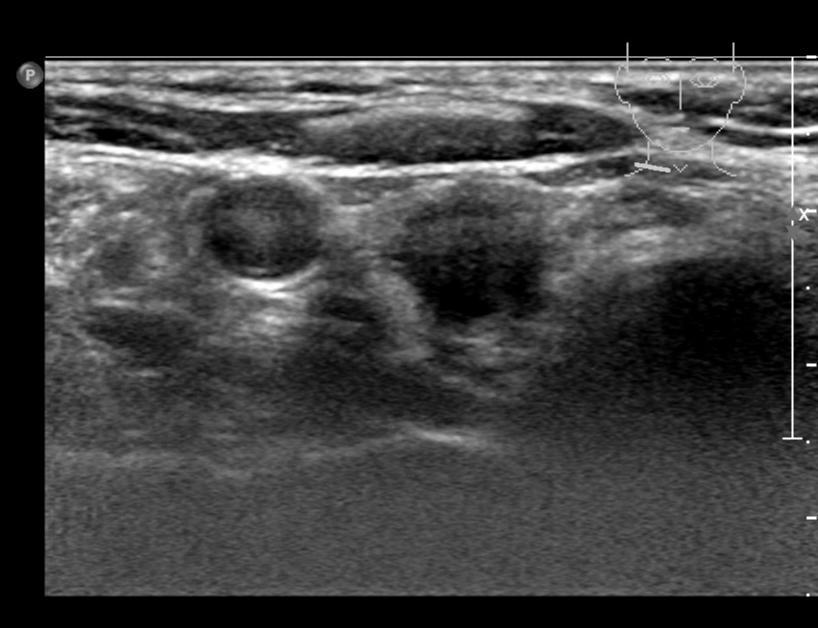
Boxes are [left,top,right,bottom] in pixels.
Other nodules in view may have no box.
B-mode thyroid ultrasound.
{"nodules": [{"box": [381,167,558,336]}], "biopsy": "malignant"}